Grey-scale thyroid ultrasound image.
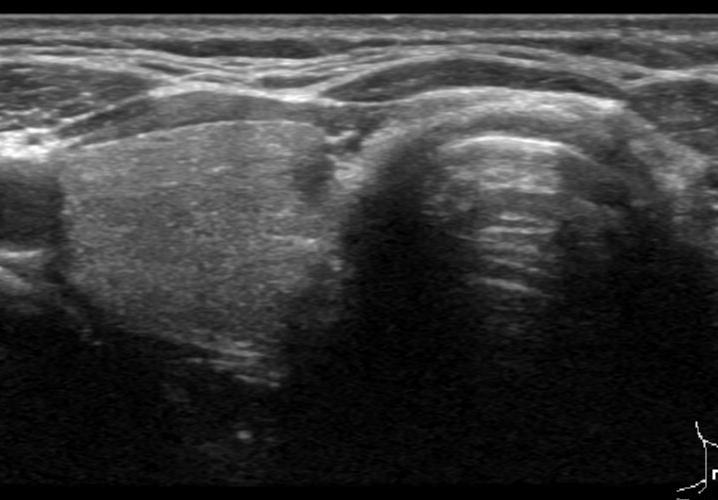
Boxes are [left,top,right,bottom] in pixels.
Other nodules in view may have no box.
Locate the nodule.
The nodule is at [284,138,340,196].
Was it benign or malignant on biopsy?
It was malignant on biopsy.